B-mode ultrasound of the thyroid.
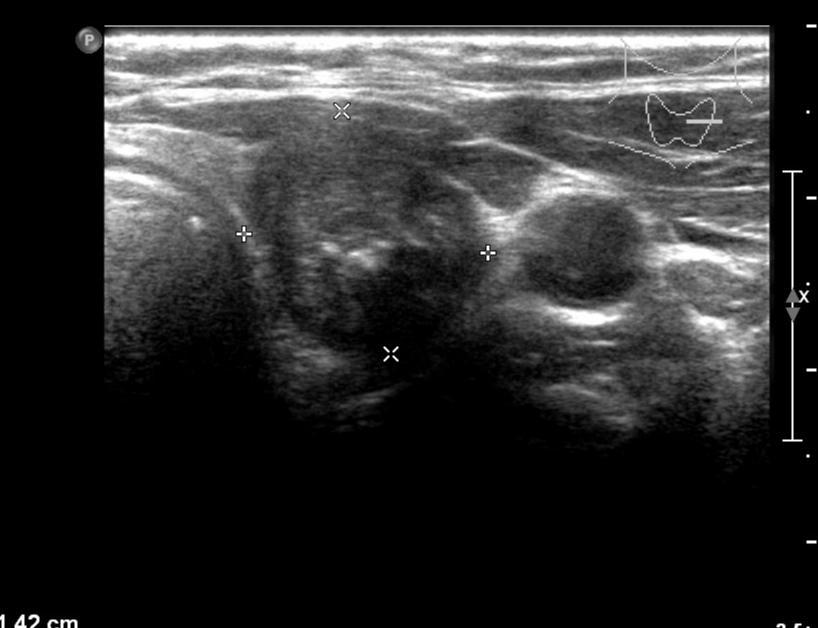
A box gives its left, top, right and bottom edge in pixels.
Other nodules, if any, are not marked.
A thyroid nodule is seen at [248, 120, 493, 350]. Malignant on biopsy.